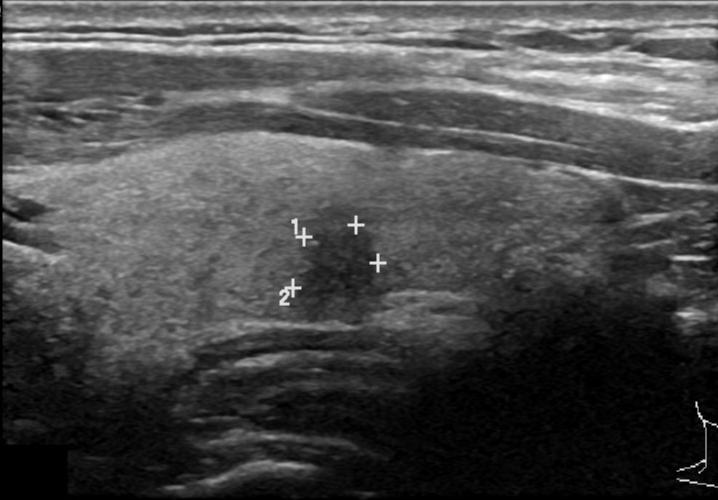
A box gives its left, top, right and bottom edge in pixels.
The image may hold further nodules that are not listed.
B-mode thyroid ultrasound.
Ultrasound: A thyroid nodule is seen at [286, 214, 377, 316].
Biopsy: Malignant.